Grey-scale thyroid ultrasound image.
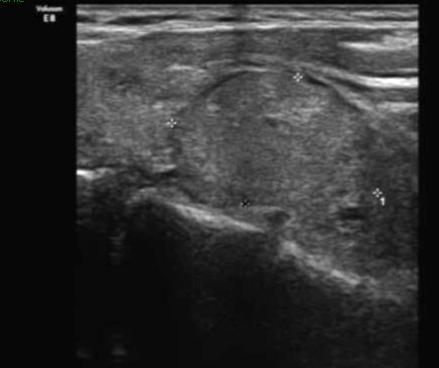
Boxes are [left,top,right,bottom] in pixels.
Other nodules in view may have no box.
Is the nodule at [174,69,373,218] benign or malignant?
It was benign on biopsy.